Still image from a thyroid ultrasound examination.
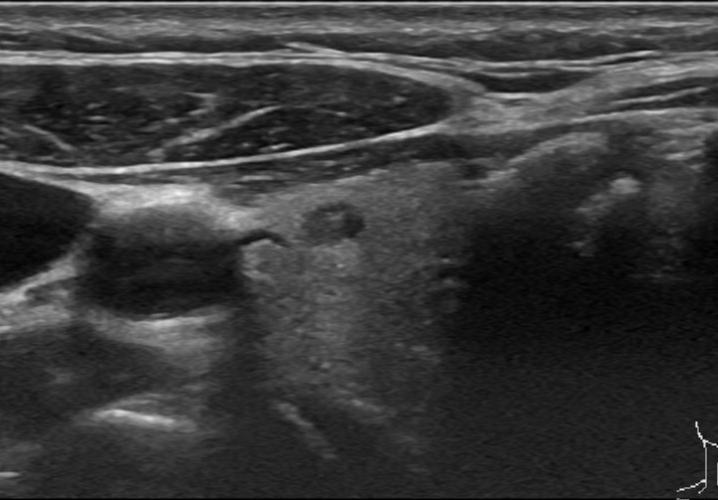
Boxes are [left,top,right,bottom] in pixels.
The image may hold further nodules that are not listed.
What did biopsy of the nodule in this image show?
It was benign on biopsy.
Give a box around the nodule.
At [291,196,370,251].